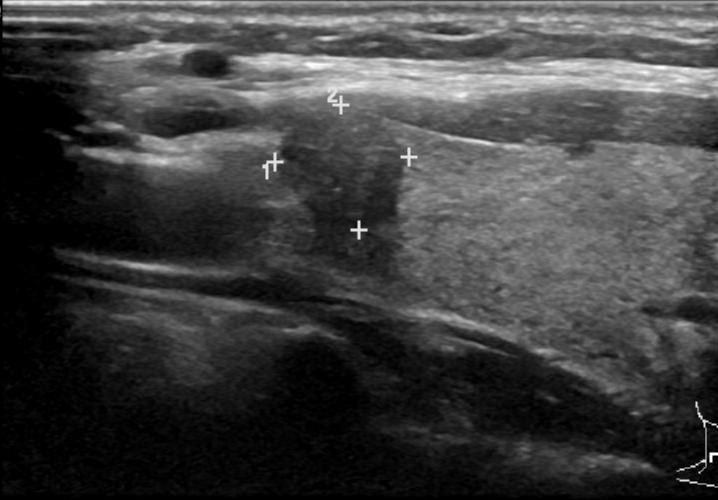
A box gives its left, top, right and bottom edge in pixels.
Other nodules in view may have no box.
Still image from a thyroid ultrasound examination.
nodule box: [280, 106, 400, 227]
biopsy: malignant